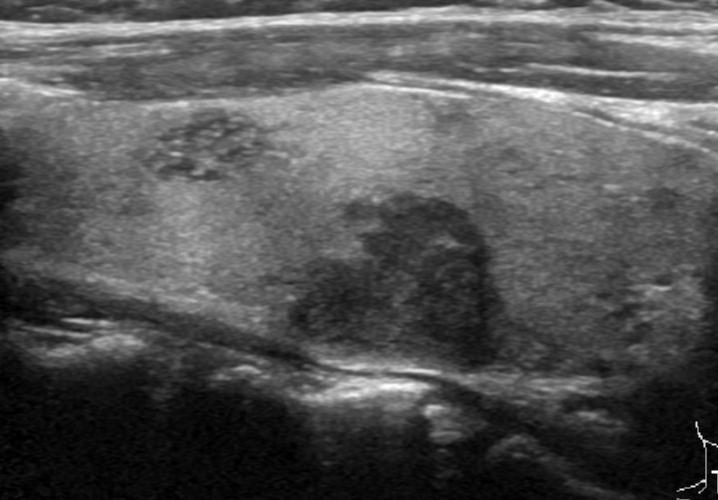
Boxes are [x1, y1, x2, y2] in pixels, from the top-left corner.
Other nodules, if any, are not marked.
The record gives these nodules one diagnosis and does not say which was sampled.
Grey-scale thyroid ultrasound image.
{"nodules": [{"box": [136, 114, 264, 188]}, {"box": [288, 180, 511, 373]}], "recorded_diagnosis": "malignant"}